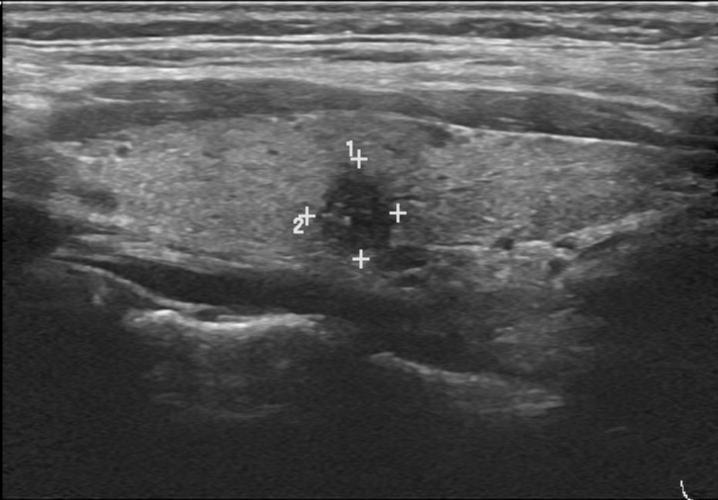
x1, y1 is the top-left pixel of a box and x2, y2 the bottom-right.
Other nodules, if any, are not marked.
Still image from a thyroid ultrasound examination.
A nodule lies at (x1=312 y1=159 x2=392 y2=254). Biopsy confirmed a malignant nodule.